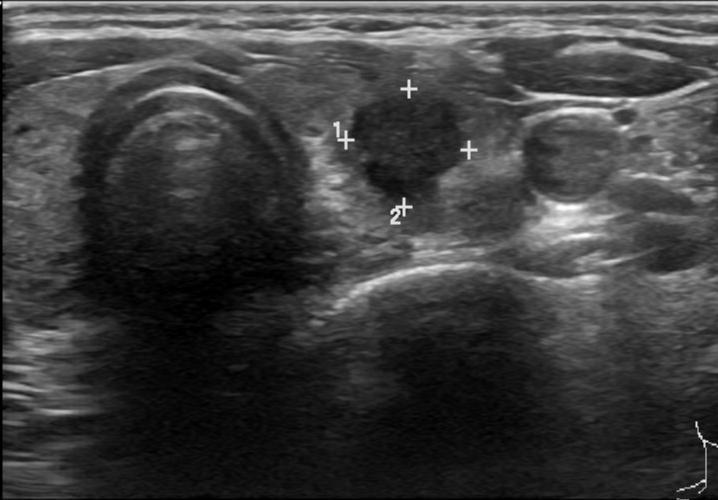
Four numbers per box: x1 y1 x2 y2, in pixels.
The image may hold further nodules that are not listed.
B-mode ultrasound of the thyroid.
Malignant nodule (biopsy-confirmed): (344 86 468 203).